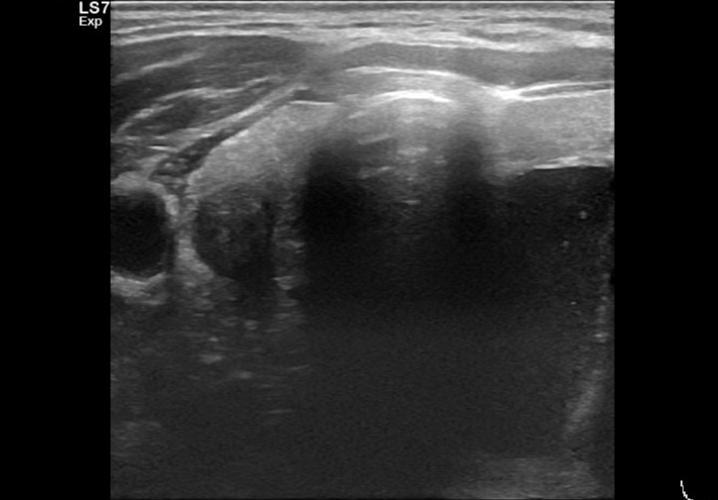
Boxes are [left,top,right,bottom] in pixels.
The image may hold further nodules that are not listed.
Still image from a thyroid ultrasound examination.
A thyroid nodule is seen at [192,171,288,296]. Its width is about an eighth of the image's. The biopsy-confirmed diagnosis is malignant.